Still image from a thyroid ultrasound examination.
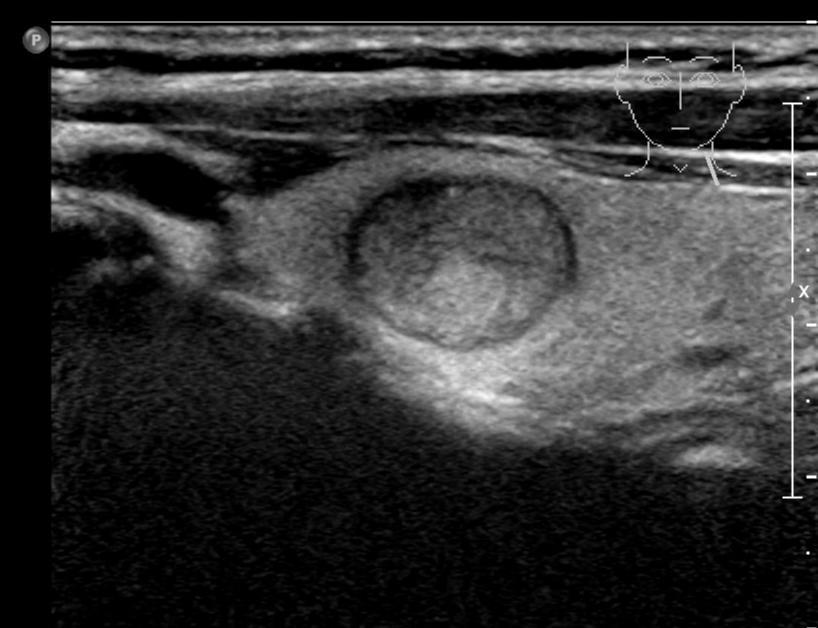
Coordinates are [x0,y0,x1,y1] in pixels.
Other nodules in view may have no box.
{"nodules": [{"box": [341,164,587,358]}], "biopsy": "benign"}